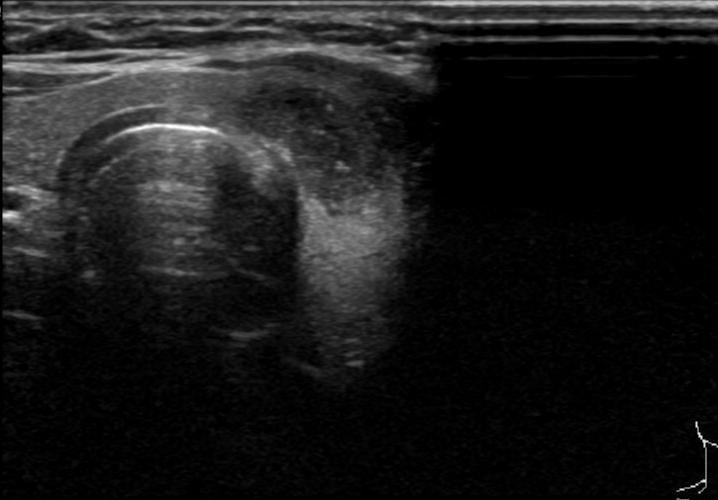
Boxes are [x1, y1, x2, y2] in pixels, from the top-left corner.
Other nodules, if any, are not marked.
B-mode ultrasound of the thyroid.
Finding: A nodule lies at [215, 72, 393, 211].
Outcome: Malignant.